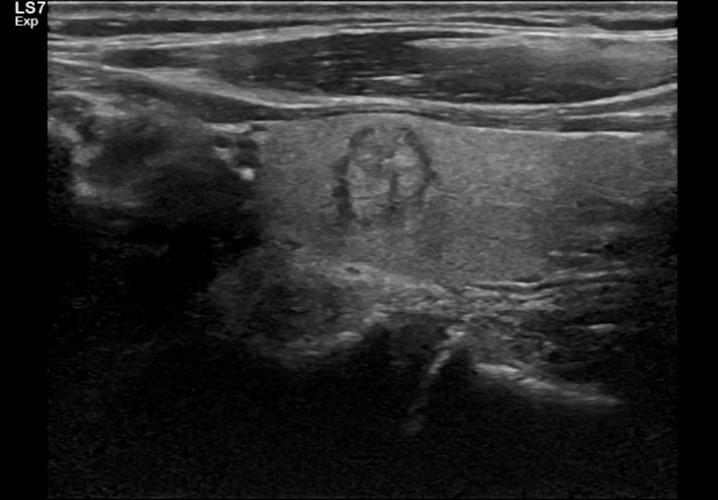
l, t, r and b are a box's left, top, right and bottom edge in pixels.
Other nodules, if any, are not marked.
Thyroid sonogram, B-mode.
FINDINGS
Thyroid nodule at (l=328, t=113, r=436, b=239).
BIOPSY
Malignant nodule.